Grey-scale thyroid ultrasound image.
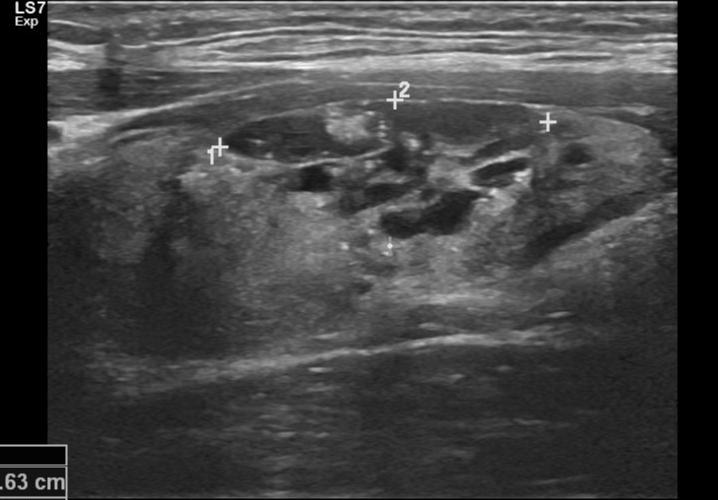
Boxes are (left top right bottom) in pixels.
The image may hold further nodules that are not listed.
Thyroid nodule at (219 95 554 262). It spans about half of the image width. The biopsy-confirmed diagnosis is malignant.